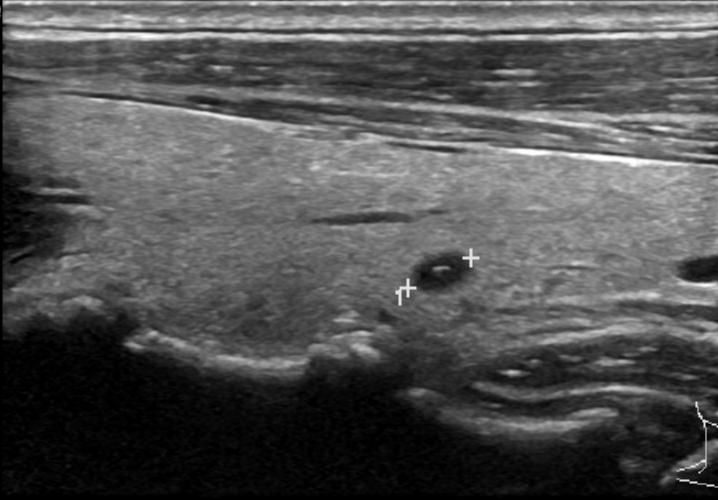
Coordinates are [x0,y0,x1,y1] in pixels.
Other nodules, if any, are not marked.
Grey-scale thyroid ultrasound image.
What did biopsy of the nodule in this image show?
It was benign on biopsy.
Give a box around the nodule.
The nodule is at [412,247,471,296].